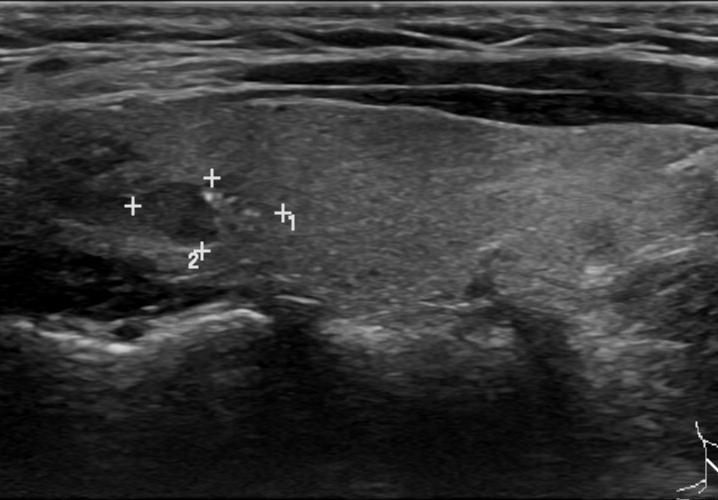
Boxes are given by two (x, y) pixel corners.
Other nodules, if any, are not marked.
Thyroid sonogram, B-mode.
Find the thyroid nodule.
The nodule is at (140, 182)-(275, 245).
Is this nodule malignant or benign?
Biopsy showed a malignant nodule.